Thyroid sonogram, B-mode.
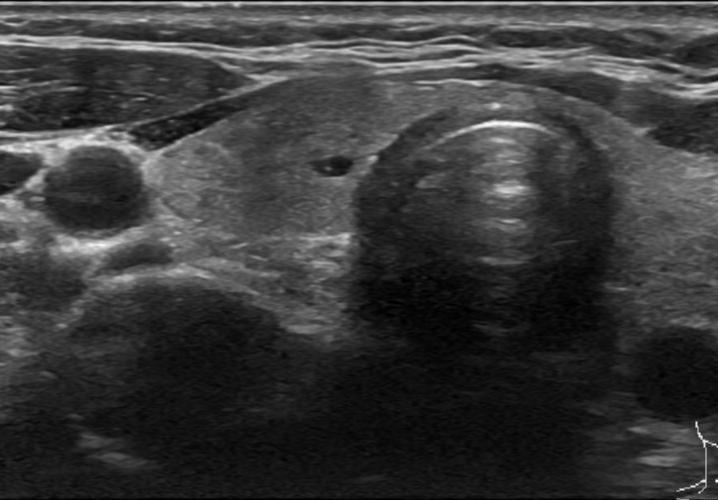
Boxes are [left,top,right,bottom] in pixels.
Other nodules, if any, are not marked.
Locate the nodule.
At [300,148,358,186].
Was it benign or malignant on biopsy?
Benign on biopsy.